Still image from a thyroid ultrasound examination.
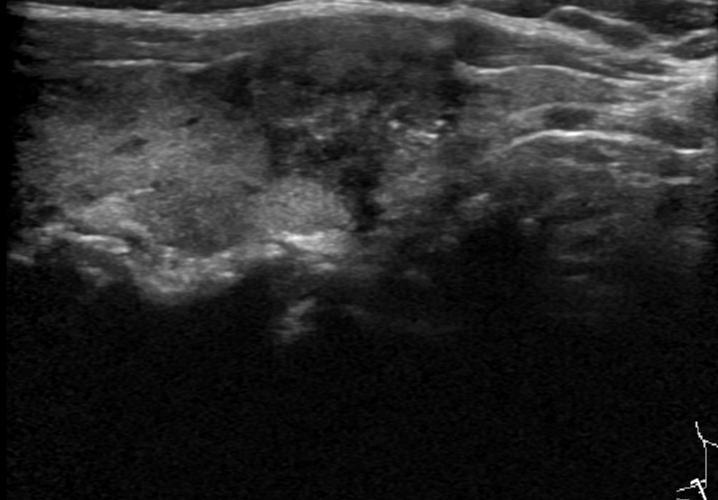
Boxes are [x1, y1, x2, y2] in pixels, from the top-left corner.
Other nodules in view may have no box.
A malignant thyroid nodule, confirmed by biopsy, at [226, 21, 469, 195]. Its width is about a third of the image's.